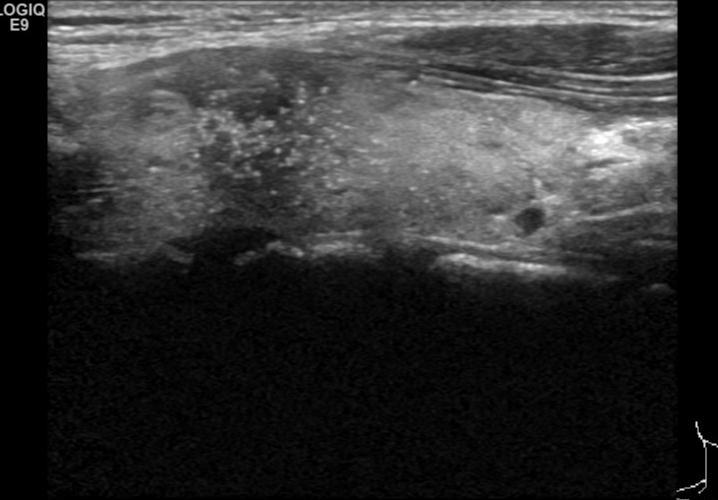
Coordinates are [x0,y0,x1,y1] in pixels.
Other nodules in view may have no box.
This is a B-mode ultrasound image of the thyroid gland.
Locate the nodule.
The nodule is at [181,39,361,238].
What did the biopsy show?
It was malignant on biopsy.